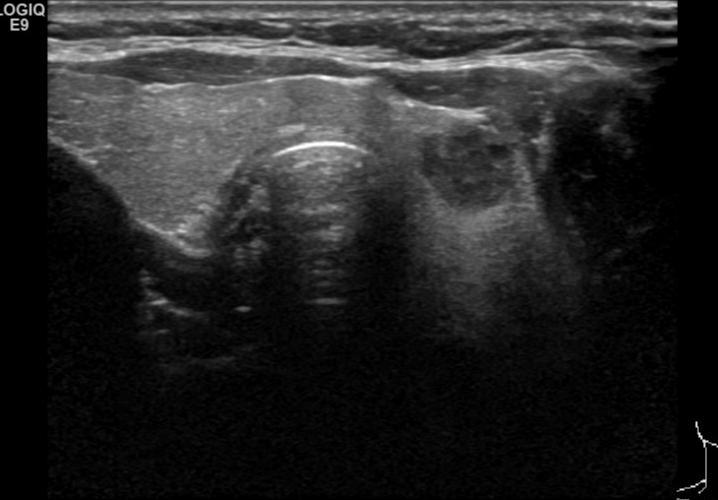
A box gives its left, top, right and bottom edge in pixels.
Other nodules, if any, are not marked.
B-mode ultrasound of the thyroid.
Finding: There is a thyroid nodule at [404, 113, 521, 216]. Its width is about a sixth of the image's.
Outcome: Malignant.